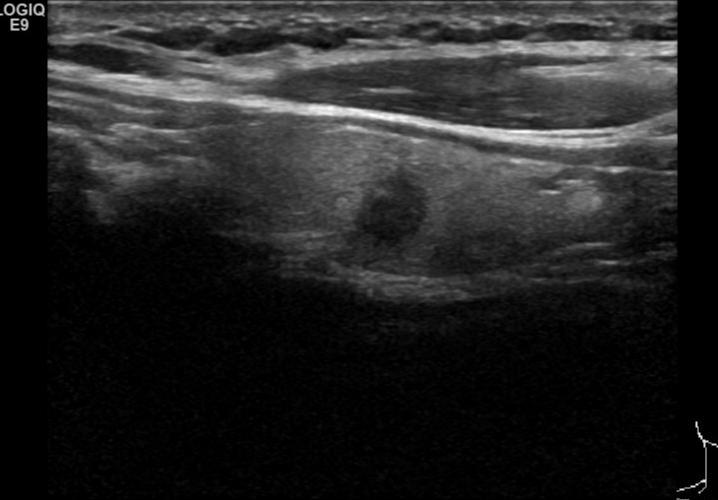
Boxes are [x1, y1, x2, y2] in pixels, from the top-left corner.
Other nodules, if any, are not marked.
Still image from a thyroid ultrasound examination.
Malignant nodule (biopsy-confirmed): [342, 163, 436, 260].